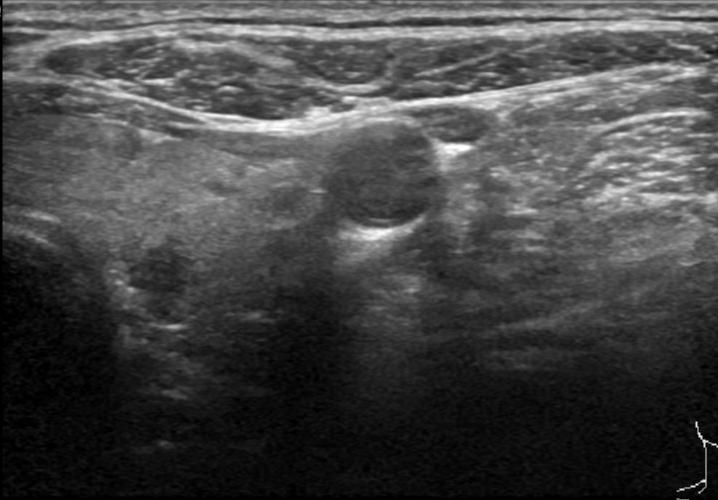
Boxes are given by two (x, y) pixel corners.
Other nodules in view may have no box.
Ultrasound of the thyroid gland, two-dimensional grey-scale view.
biopsy: malignant
nodule box: (124, 235)-(196, 329)